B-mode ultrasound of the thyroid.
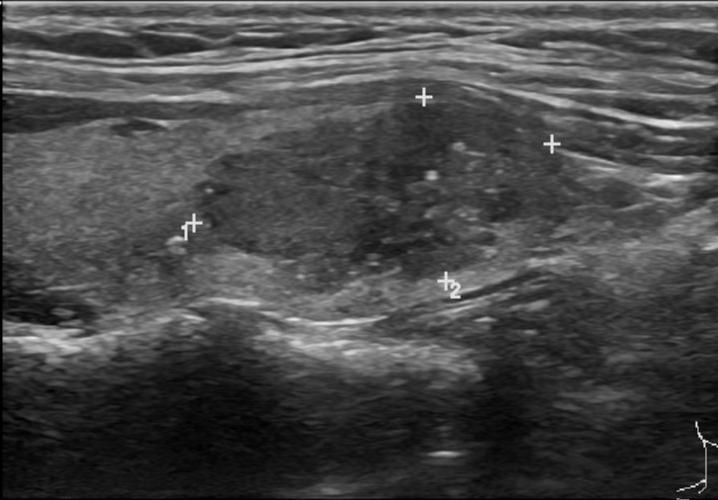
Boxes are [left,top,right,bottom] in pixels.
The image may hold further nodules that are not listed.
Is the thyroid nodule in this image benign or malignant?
Biopsy showed a malignant nodule.
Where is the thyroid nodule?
The nodule is at [201,99,551,279].